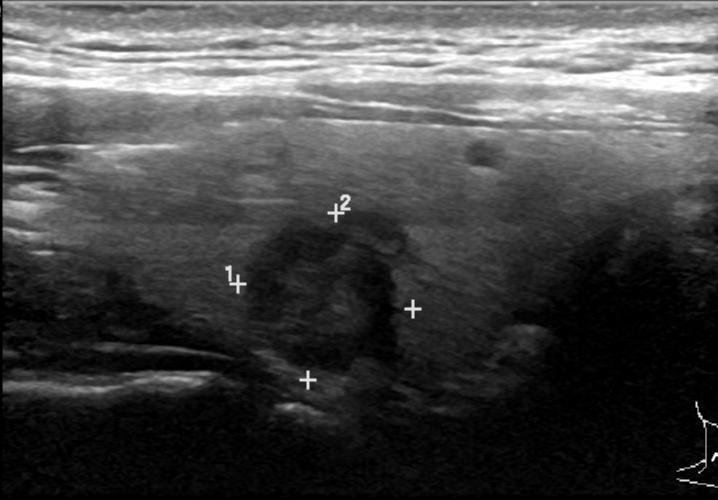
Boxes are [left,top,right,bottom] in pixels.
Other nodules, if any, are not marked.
Ultrasound of the thyroid gland, two-dimensional grey-scale view.
A thyroid nodule occupies [230,200,404,375]. Its width is about a quarter of the image's. Biopsy result: malignant.